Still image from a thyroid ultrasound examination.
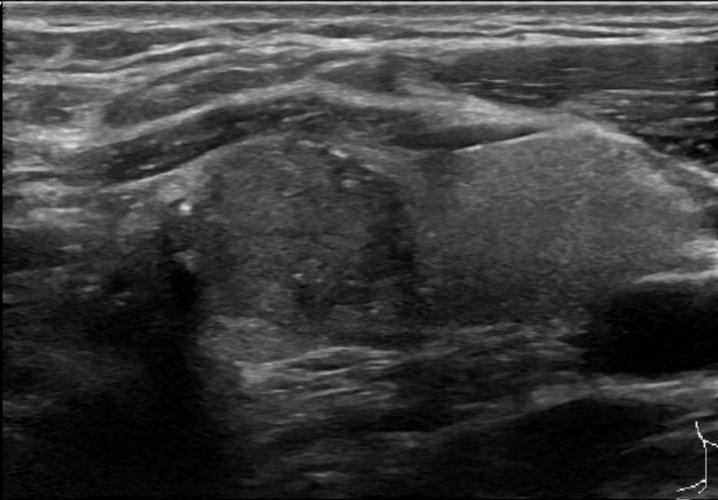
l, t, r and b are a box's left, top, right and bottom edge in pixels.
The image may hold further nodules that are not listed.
There is a thyroid nodule at (l=170, t=142, r=428, b=343). It spans about a third of the image width. Biopsy result: malignant.